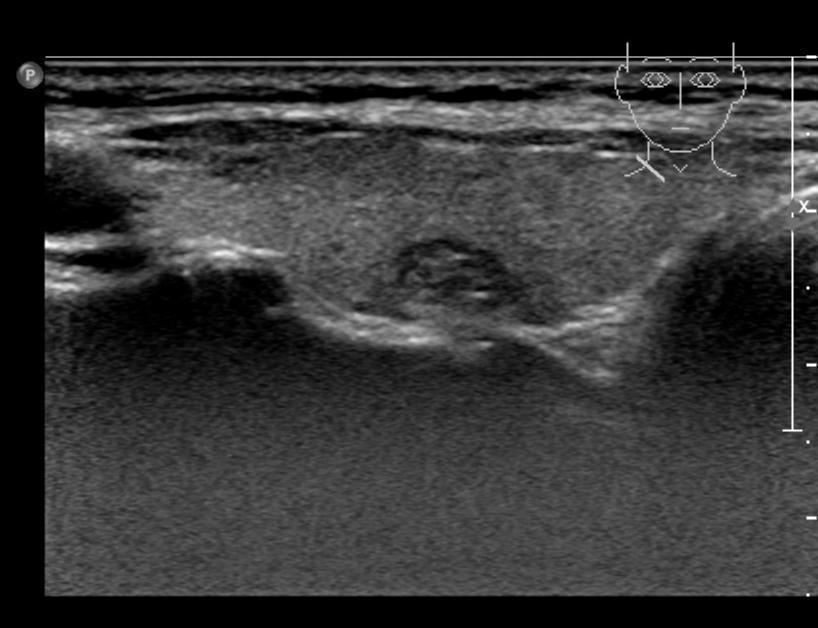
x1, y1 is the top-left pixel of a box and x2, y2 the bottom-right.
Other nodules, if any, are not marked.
This is a B-mode ultrasound image of the thyroid gland.
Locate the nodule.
The nodule is at (x1=387 y1=218 x2=524 y2=322).
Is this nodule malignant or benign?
Biopsy showed a benign nodule.